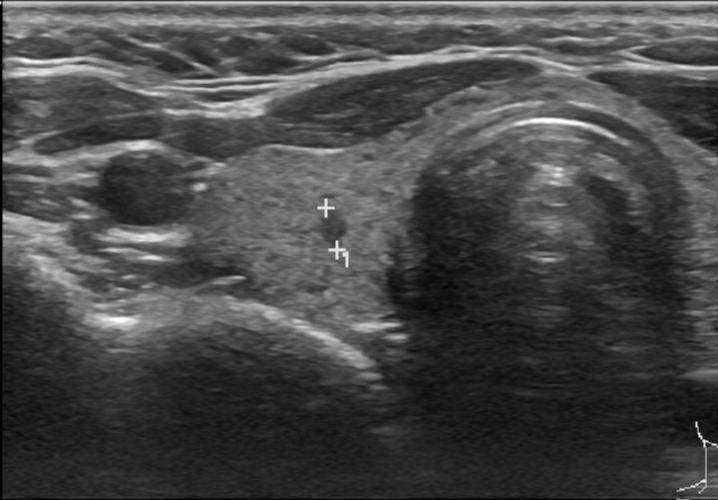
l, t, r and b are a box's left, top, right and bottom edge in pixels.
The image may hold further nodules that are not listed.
Thyroid sonogram, B-mode.
Biopsy result: benign
Nodule: (l=312, t=212, r=354, b=246)